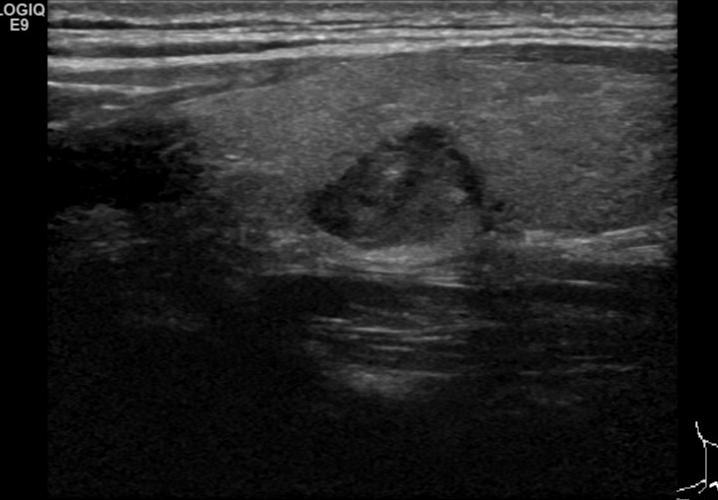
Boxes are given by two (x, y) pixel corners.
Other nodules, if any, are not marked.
B-mode ultrasound of the thyroid.
Ultrasound: There is a thyroid nodule at (293, 111)-(485, 259). Its width is about a quarter of the image's.
Biopsy: Malignant.